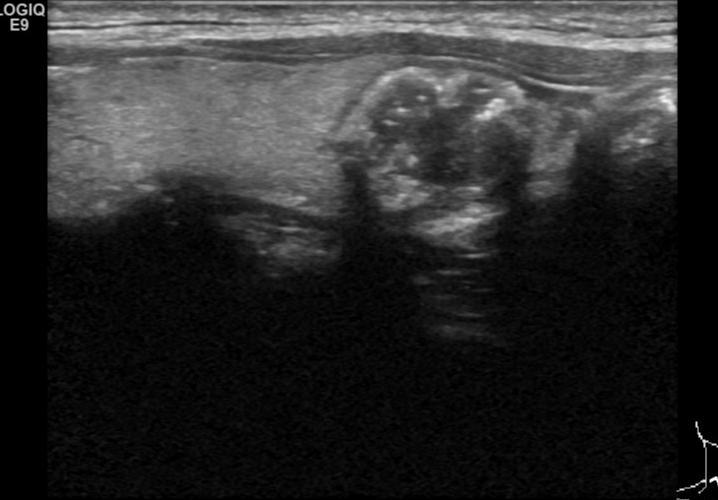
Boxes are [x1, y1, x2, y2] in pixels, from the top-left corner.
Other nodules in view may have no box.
B-mode thyroid ultrasound.
FINDINGS
A thyroid nodule is seen at [326, 57, 551, 230].
BIOPSY
Malignant nodule.